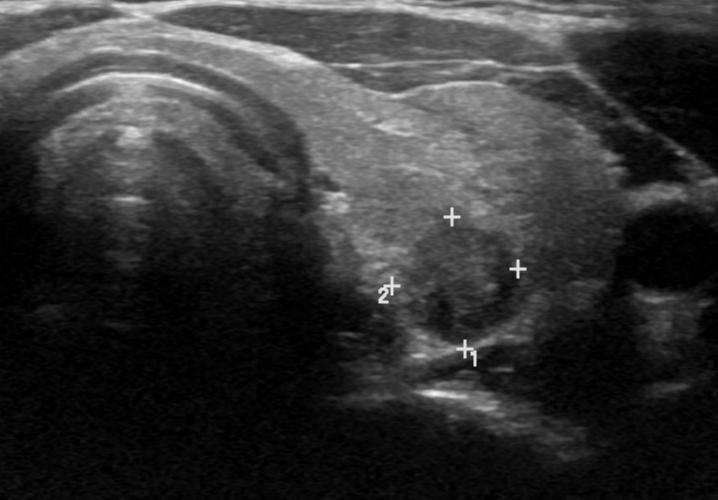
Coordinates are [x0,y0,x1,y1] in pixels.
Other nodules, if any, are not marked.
Thyroid sonogram, B-mode.
A malignant thyroid nodule, confirmed by biopsy, at [394,218,534,343]. Its width is about a fifth of the image's.